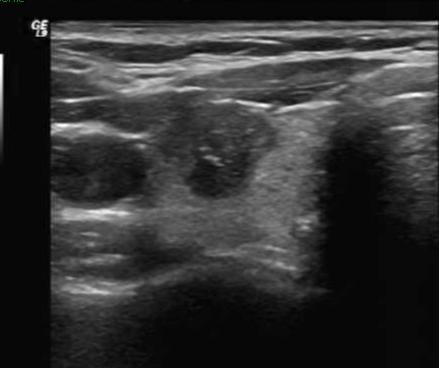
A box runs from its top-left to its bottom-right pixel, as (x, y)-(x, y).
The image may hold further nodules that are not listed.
Thyroid sonogram, B-mode.
There is a thyroid nodule at (164, 98)-(285, 203). Biopsy confirmed a malignant nodule.